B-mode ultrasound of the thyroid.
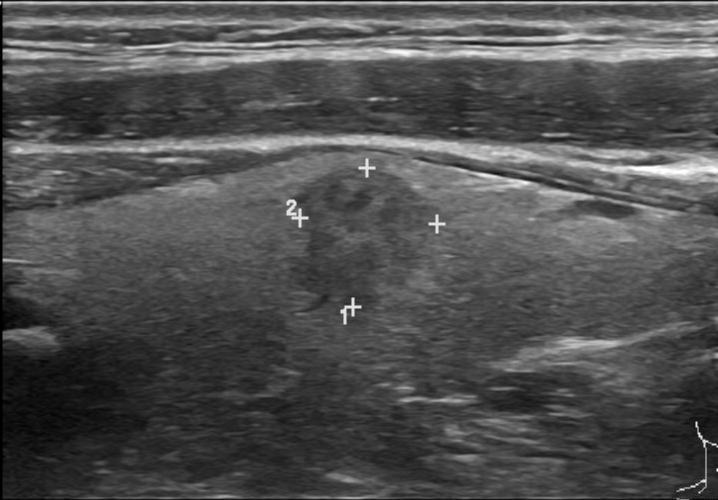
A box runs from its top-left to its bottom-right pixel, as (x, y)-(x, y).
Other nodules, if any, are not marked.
A nodule lies at (292, 159)-(426, 301). Its width is about a fifth of the image's. It was malignant on biopsy.